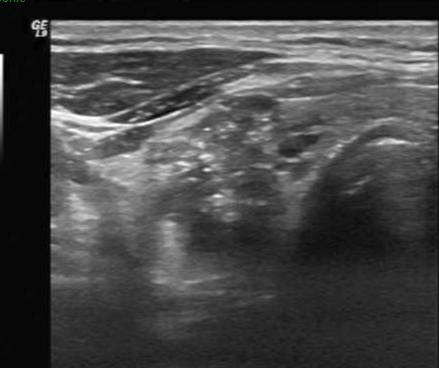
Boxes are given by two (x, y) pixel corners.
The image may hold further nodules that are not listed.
Thyroid sonogram, B-mode.
Malignant nodule (biopsy-confirmed): (138, 91)-(318, 232). Its width is about two fifths of the image's.